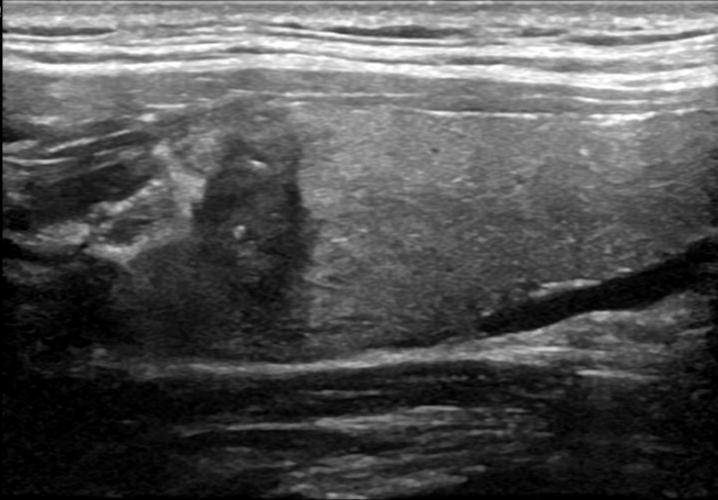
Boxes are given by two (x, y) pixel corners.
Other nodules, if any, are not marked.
Thyroid sonogram, B-mode.
Findings: The nodule is at (185, 133)-(321, 303).
Pathology: Malignant.